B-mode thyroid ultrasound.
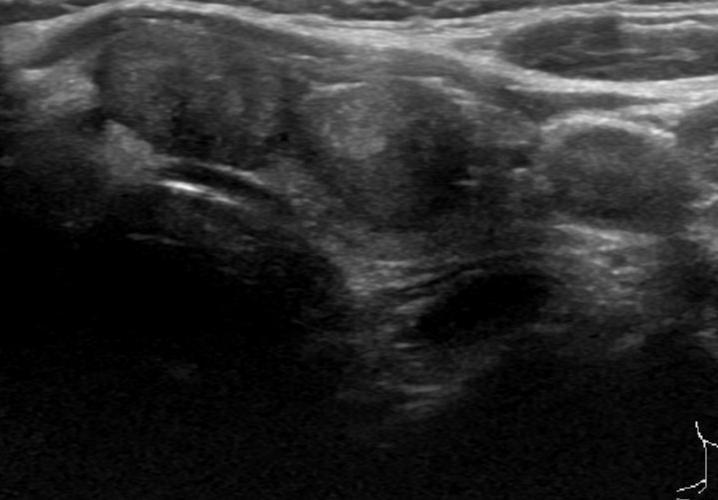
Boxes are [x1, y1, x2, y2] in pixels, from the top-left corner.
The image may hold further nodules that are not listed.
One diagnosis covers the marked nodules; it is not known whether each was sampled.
Two nodules are marked, from left to right: [84, 13, 292, 170]; [295, 57, 481, 226]. One diagnosis is recorded for this image: malignant.